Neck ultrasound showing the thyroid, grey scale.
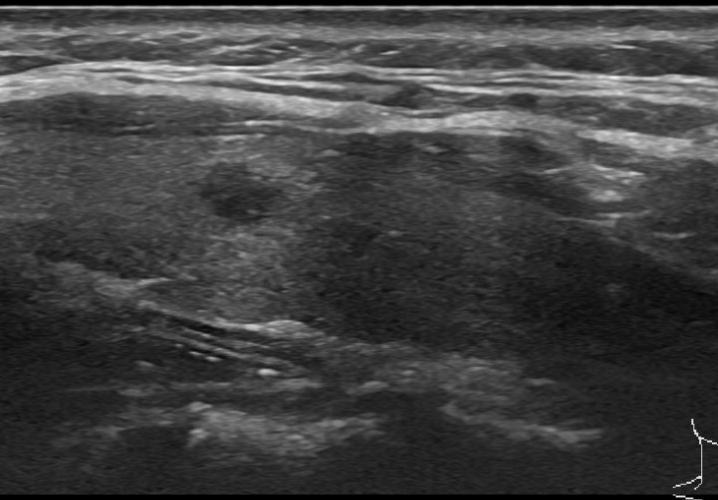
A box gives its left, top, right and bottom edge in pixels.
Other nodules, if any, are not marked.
Ultrasound: There is a thyroid nodule at [191, 146, 292, 244].
Biopsy: Malignant.